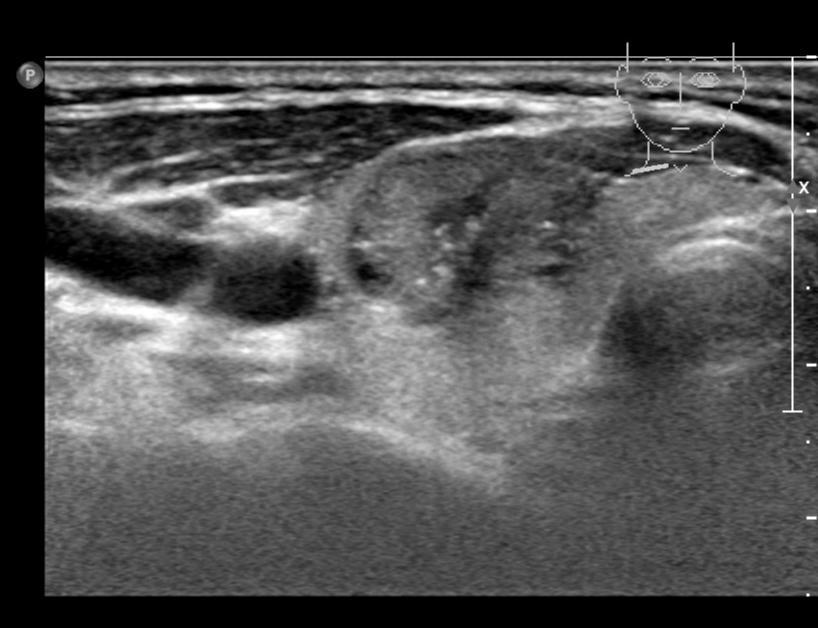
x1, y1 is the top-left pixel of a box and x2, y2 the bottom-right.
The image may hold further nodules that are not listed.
B-mode thyroid ultrasound.
Location: (x1=337 y1=126 x2=606 y2=333)
Pathology: malignant